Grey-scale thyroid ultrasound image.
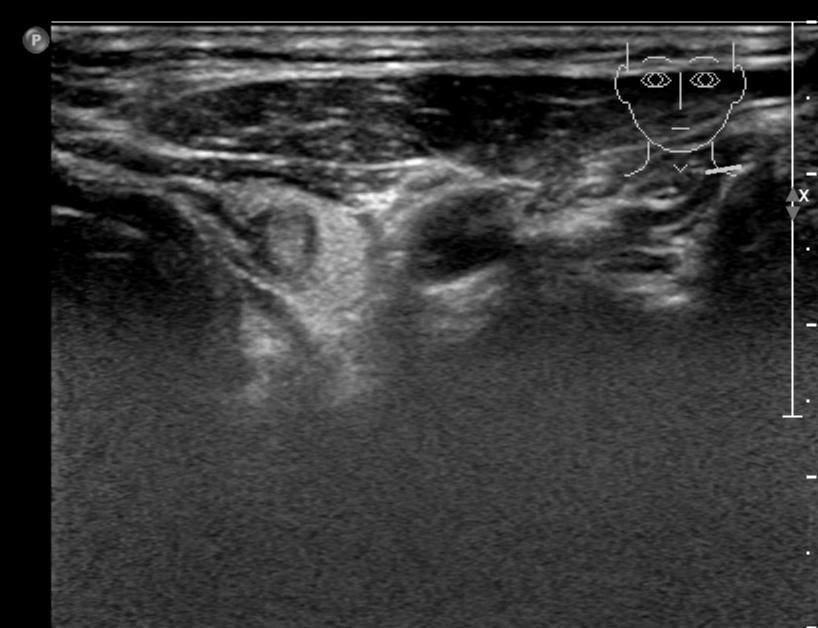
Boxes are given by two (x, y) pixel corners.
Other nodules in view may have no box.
Finding: A thyroid nodule occupies (243, 187)-(324, 294).
Outcome: Malignant nodule.